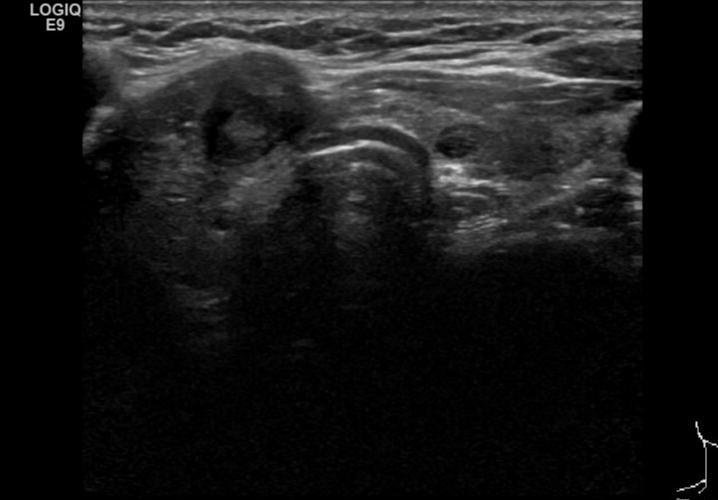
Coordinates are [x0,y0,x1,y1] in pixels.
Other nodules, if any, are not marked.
Ultrasound of the thyroid gland, two-dimensional grey-scale view.
{"nodules": [{"box": [427,115,491,163]}], "biopsy": "benign"}